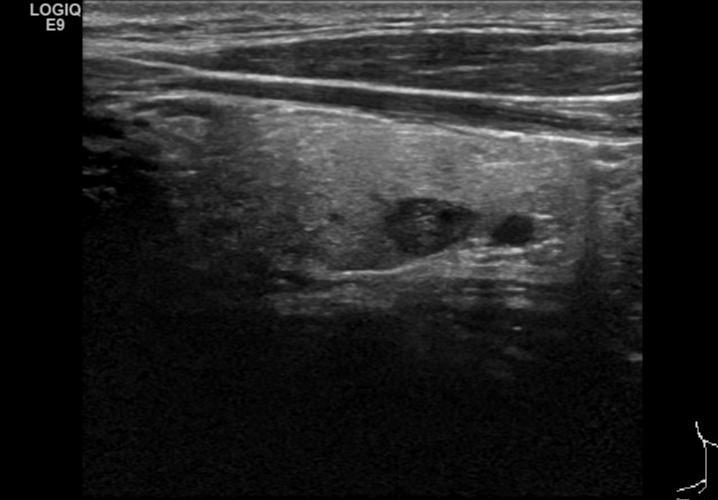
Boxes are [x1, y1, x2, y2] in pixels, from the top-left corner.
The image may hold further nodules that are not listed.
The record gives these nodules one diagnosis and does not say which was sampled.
Grey-scale thyroid ultrasound image.
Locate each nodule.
Two nodules, left to right: [376, 183, 488, 268]; [493, 200, 543, 260].
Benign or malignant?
One diagnosis is recorded for this image: benign.